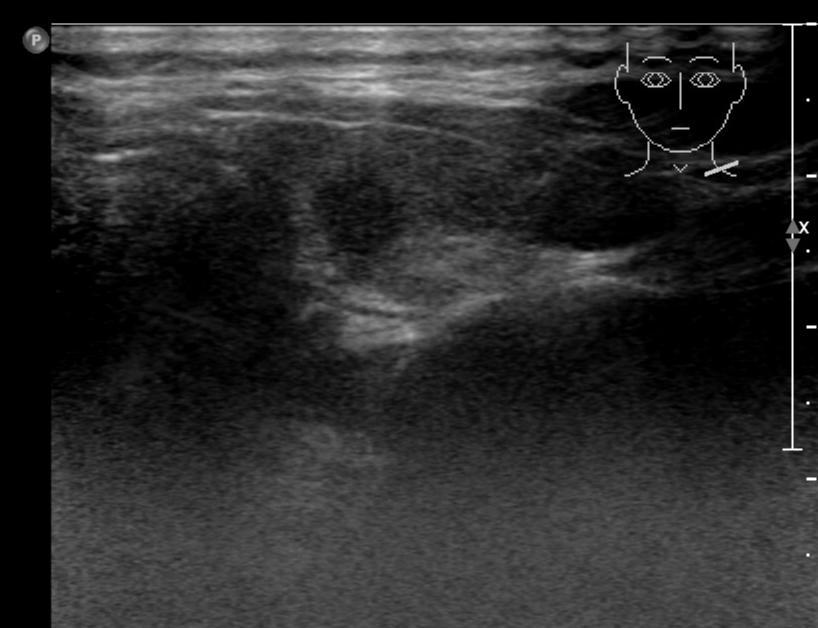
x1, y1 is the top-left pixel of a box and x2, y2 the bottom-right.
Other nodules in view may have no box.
Still image from a thyroid ultrasound examination.
At (x1=301 y1=149 x2=415 y2=282) there is a thyroid nodule that proved malignant on biopsy.